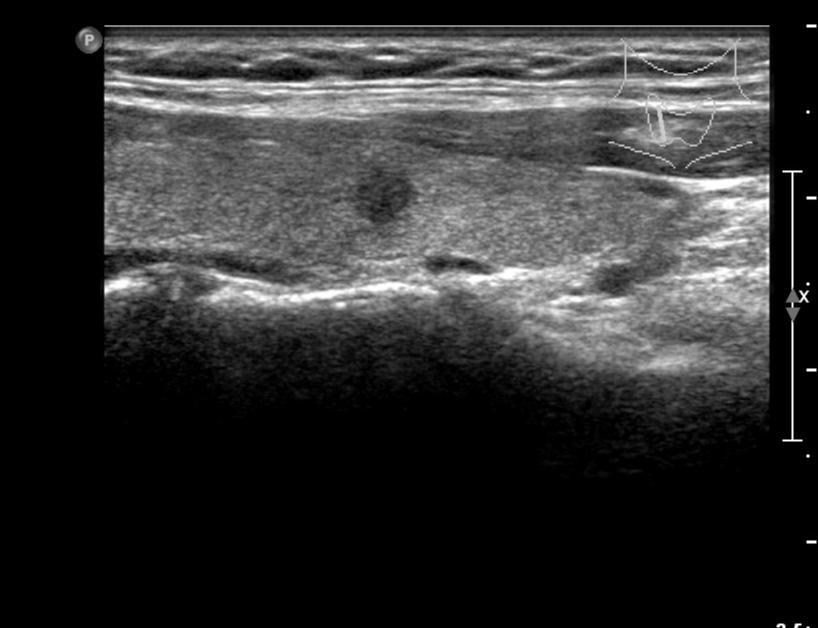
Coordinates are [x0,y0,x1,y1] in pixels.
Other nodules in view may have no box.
B-mode thyroid ultrasound.
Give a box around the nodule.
[340,149,420,235]
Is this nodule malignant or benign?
It was malignant on biopsy.